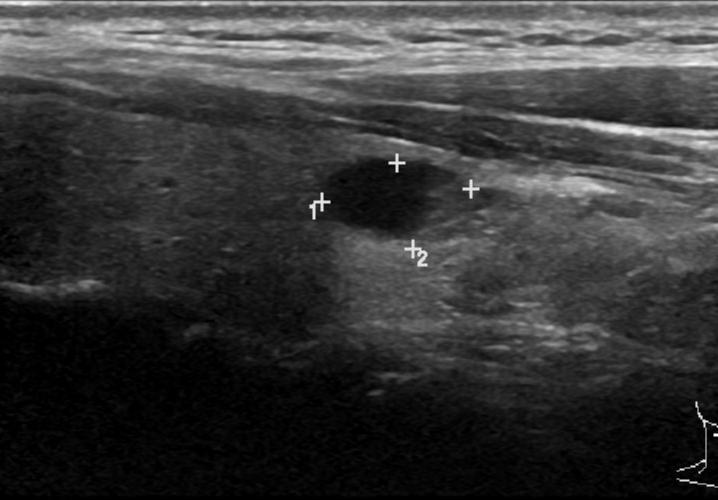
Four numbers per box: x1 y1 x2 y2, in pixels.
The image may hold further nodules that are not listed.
B-mode ultrasound of the thyroid.
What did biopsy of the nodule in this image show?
Benign on biopsy.
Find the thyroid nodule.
The nodule is at (323 156 465 239).